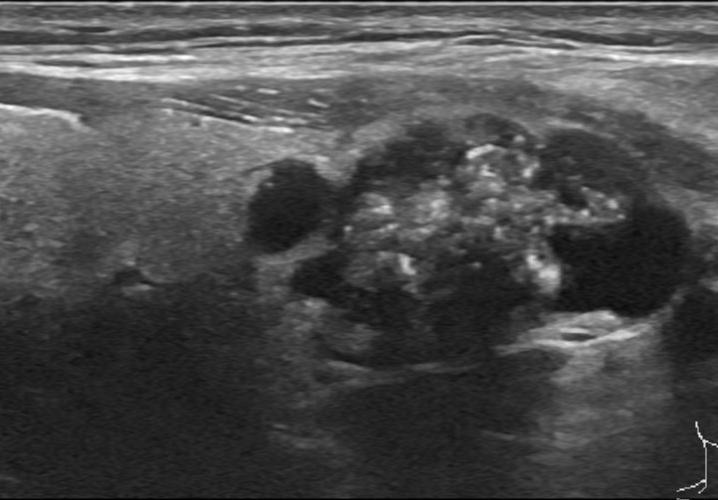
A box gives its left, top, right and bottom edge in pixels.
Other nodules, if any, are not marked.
Thyroid sonogram, B-mode.
Location: [239, 93, 706, 371]
Pathology: malignant